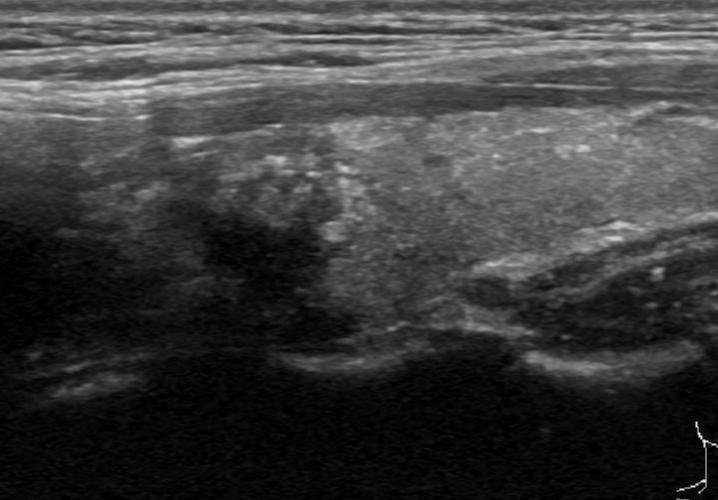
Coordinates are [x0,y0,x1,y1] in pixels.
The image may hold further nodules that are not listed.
Ultrasound of the thyroid gland, two-dimensional grey-scale view.
{"nodules": [{"box": [164,135,370,267]}], "biopsy": "malignant"}